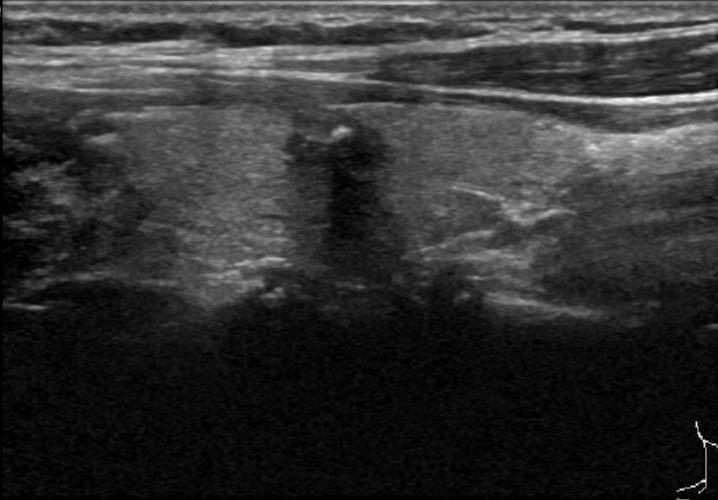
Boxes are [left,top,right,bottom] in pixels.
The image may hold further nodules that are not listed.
Thyroid sonogram, B-mode.
There is a thyroid nodule at [273,102,398,175]. Biopsy confirmed a malignant nodule.